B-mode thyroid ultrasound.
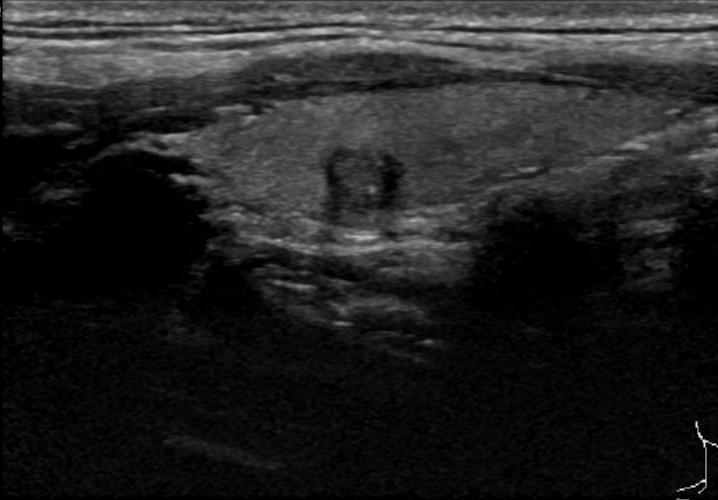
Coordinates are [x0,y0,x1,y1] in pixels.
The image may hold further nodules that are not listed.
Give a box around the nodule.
At [308,131,410,227].
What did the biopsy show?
Malignant on biopsy.